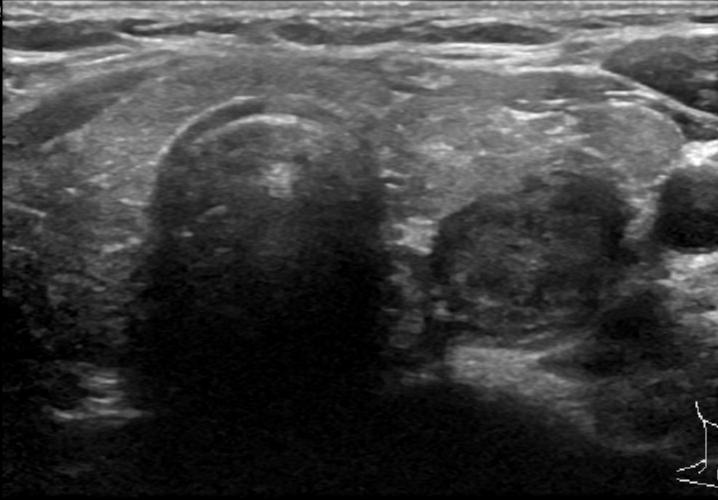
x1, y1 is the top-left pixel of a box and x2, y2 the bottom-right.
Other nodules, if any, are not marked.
Ultrasound of the thyroid gland, two-dimensional grey-scale view.
Finding: There is a thyroid nodule at (x1=422 y1=163 x2=651 y2=353).
Outcome: Malignant.